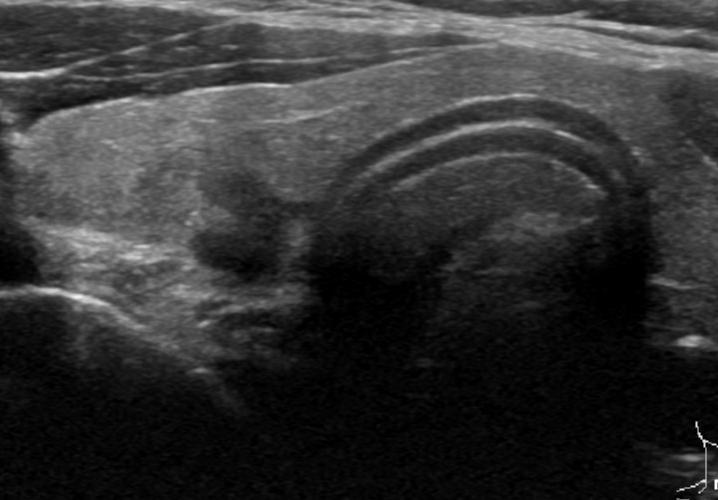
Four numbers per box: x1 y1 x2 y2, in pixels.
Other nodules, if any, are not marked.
Neck ultrasound showing the thyroid, grey scale.
A thyroid nodule occupies (182 161 294 289). The biopsy-confirmed diagnosis is malignant.